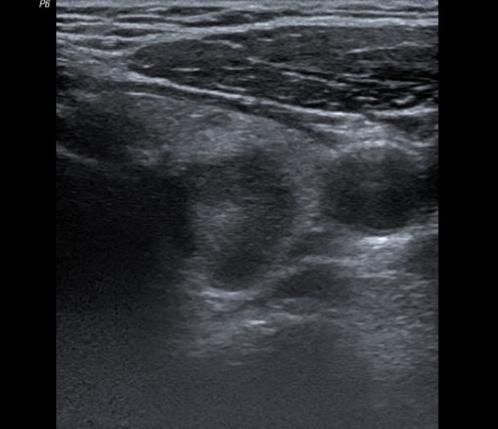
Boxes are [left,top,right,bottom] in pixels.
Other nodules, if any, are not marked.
Ultrasound of the thyroid gland, two-dimensional grey-scale view.
A malignant thyroid nodule, confirmed by biopsy, at [174,135,305,301].